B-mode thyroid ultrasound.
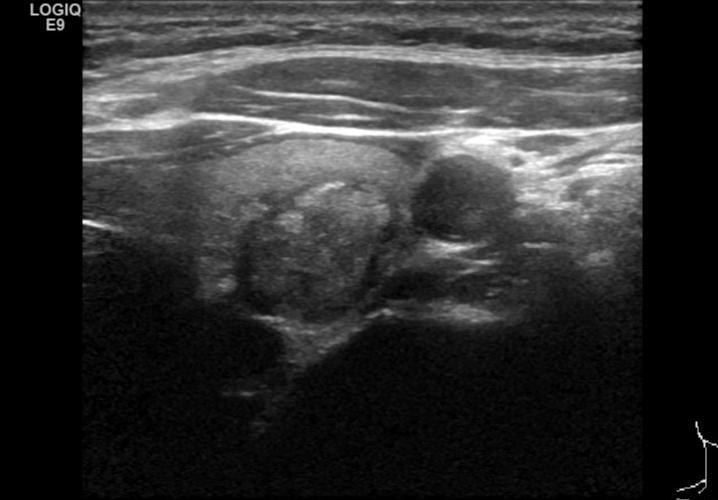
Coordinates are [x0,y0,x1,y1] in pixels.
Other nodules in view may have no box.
A malignant thyroid nodule, confirmed by biopsy, at [225,164,408,333].